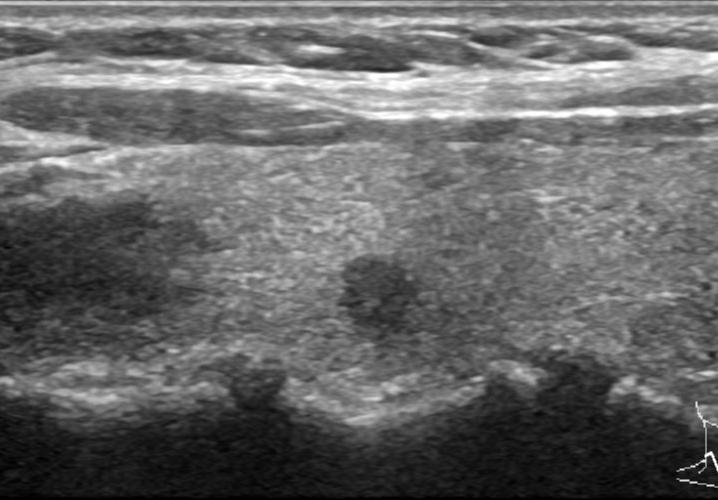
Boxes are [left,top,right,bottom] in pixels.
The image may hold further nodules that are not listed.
This is a B-mode ultrasound image of the thyroid gland.
Nodule: [332,244,422,345]
Biopsy result: malignant